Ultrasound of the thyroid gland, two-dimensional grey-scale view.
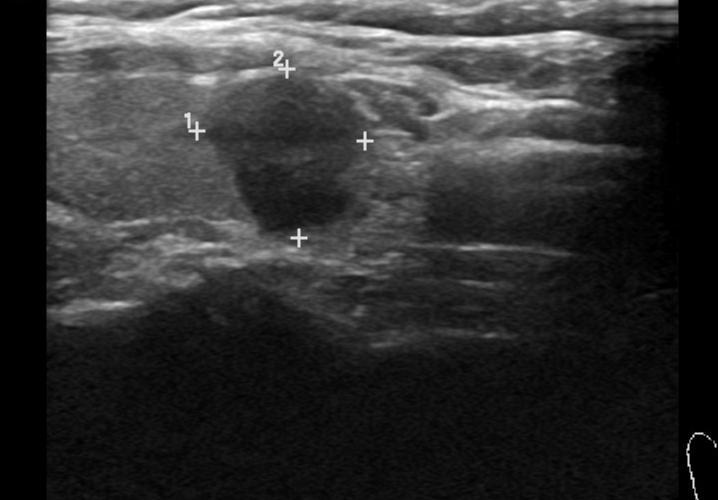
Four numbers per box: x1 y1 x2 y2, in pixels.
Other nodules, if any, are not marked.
Malignant nodule (biopsy-confirmed): (204 66 372 242).